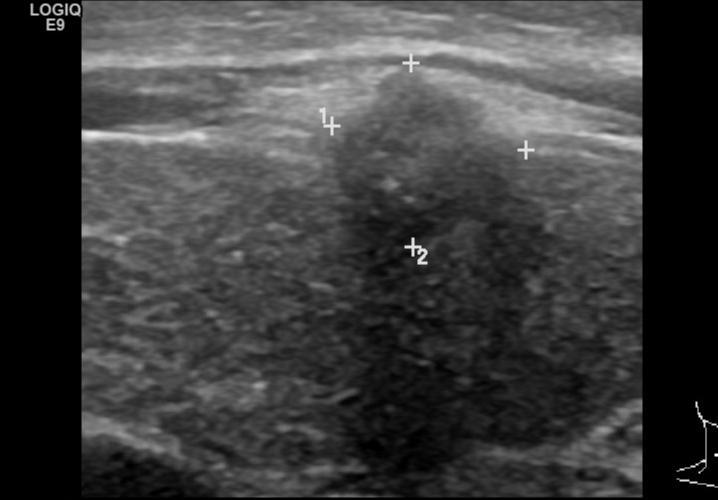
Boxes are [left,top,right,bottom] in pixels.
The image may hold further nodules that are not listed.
B-mode ultrasound of the thyroid.
Malignant nodule (biopsy-confirmed): [330,65,519,236].